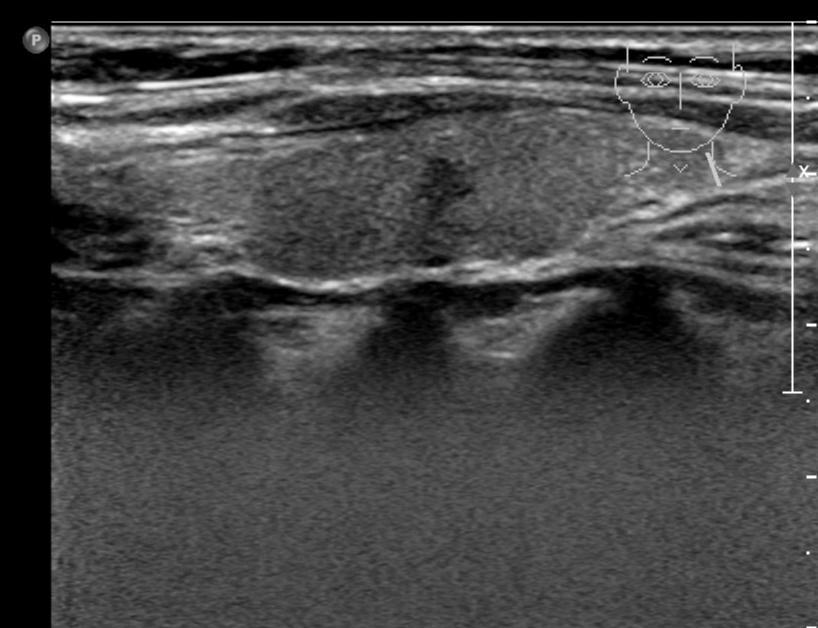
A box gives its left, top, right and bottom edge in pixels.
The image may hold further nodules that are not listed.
B-mode thyroid ultrasound.
There is a thyroid nodule at [411, 142, 476, 230]. Biopsy result: malignant.